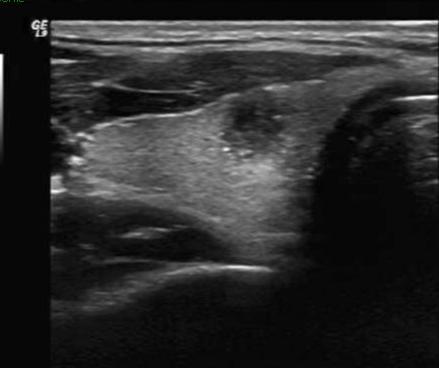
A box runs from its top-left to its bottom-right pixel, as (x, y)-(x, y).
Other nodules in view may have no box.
Thyroid sonogram, B-mode.
A thyroid nodule is seen at (214, 86)-(292, 164). Biopsy confirmed a malignant nodule.